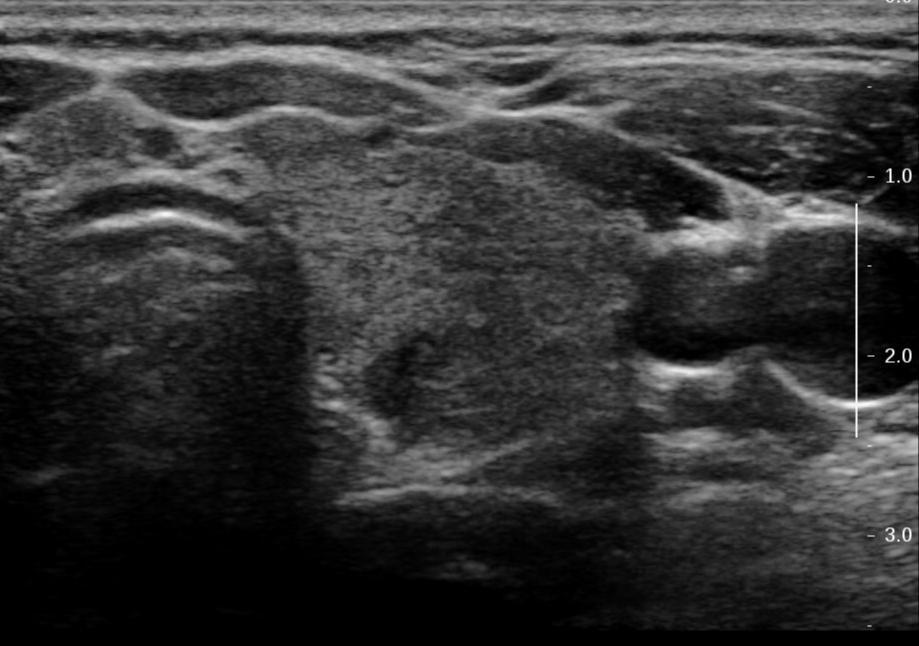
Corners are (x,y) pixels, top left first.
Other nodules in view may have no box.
This is a B-mode ultrasound image of the thyroid gland.
A thyroid nodule is seen at (354,315) to (460,445). It spans about an eighth of the image width. Malignant on biopsy.